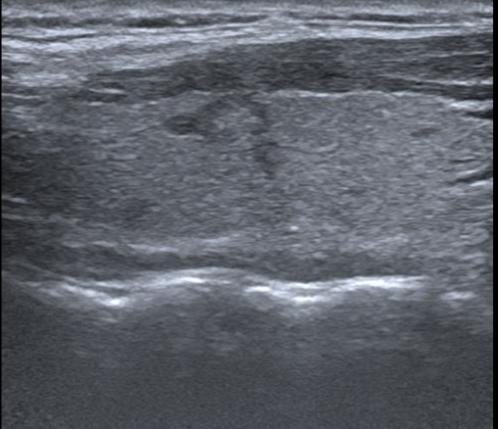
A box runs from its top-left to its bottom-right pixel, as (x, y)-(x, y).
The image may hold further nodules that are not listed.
Thyroid sonogram, B-mode.
A thyroid nodule is seen at (170, 87)-(279, 155). Biopsy showed it to be malignant.